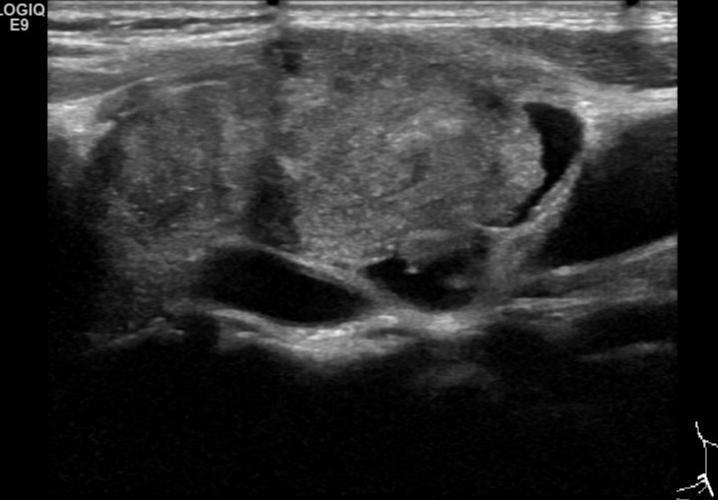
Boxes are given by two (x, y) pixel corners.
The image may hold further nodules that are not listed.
This is a B-mode ultrasound image of the thyroid gland.
Malignant nodule (biopsy-confirmed): (75, 21)-(594, 335). Its width is about three quarters of the image's.